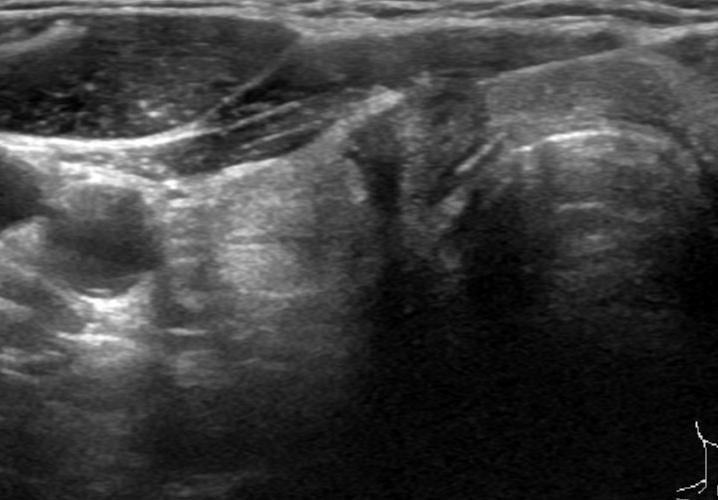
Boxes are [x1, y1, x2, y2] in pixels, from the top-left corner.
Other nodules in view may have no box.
This is a B-mode ultrasound image of the thyroid gland.
Findings: There is a thyroid nodule at [337, 69, 505, 219]. Its width is about a quarter of the image's.
Pathology: Malignant nodule.